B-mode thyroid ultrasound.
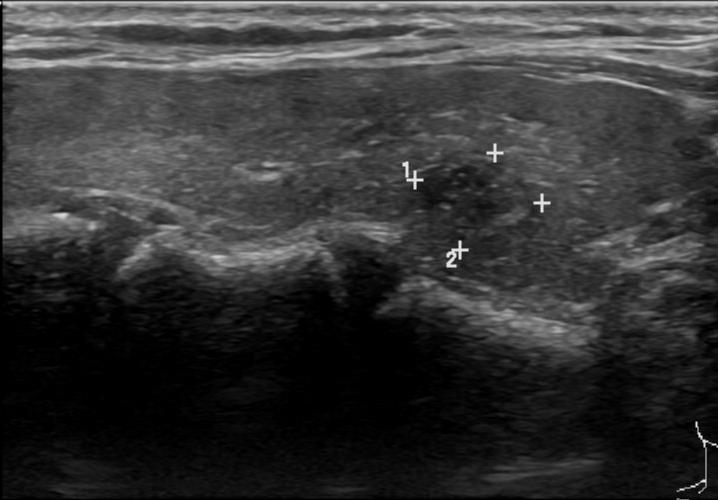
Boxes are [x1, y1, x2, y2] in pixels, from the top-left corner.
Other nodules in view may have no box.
{"nodules": [{"box": [421, 147, 530, 242]}], "biopsy": "malignant"}